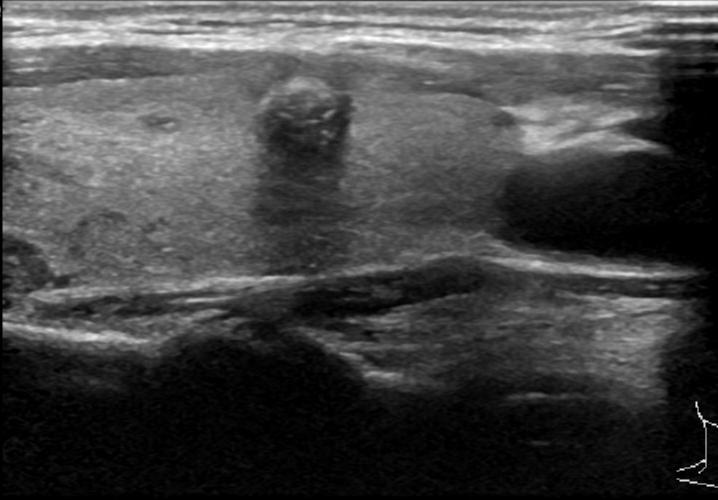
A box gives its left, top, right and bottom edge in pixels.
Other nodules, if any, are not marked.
Grey-scale thyroid ultrasound image.
Ultrasound: A thyroid nodule occupies [247, 57, 357, 162].
Biopsy: Malignant nodule.